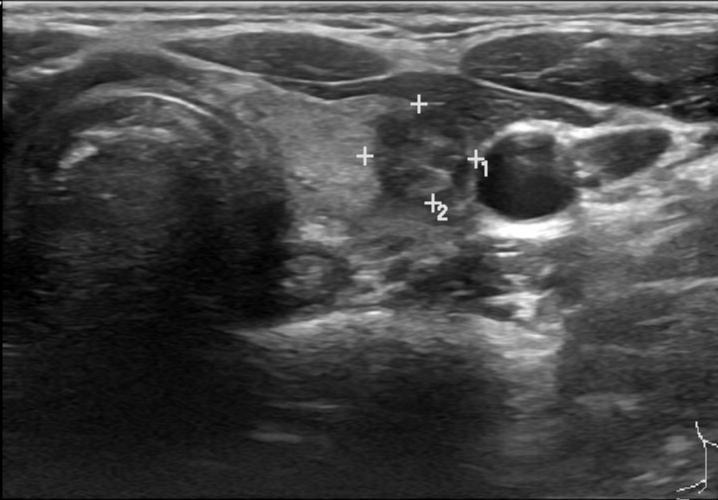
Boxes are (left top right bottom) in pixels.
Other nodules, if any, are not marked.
Still image from a thyroid ultrasound examination.
Biopsy-proven malignant nodule at (368 103 468 203).